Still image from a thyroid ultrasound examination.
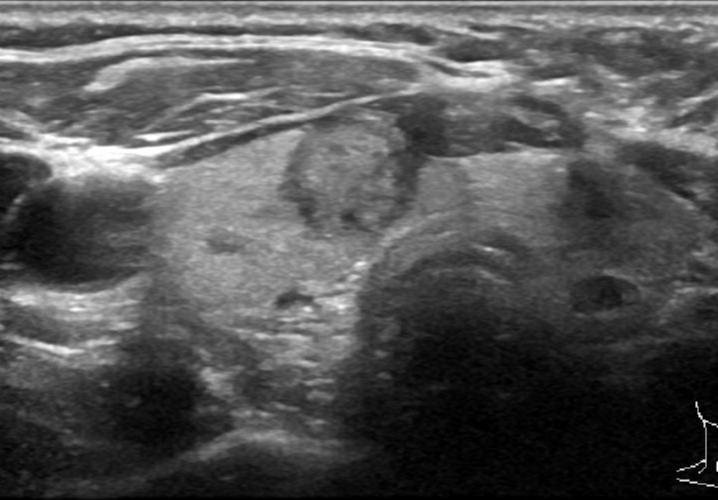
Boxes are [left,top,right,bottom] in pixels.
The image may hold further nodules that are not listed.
FINDINGS
A thyroid nodule occupies [280,97,426,256]. It spans about a fifth of the image width.
BIOPSY
Malignant.